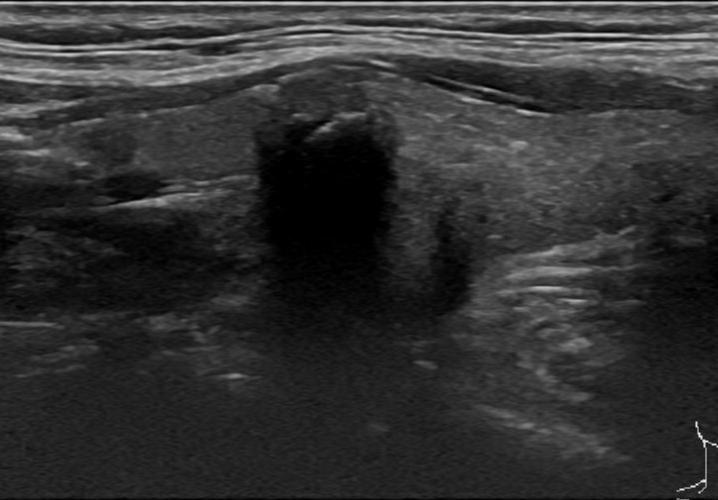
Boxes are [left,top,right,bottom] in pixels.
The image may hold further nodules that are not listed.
Ultrasound of the thyroid gland, two-dimensional grey-scale view.
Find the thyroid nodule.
At [243,66,406,200].
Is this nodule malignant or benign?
It was malignant on biopsy.